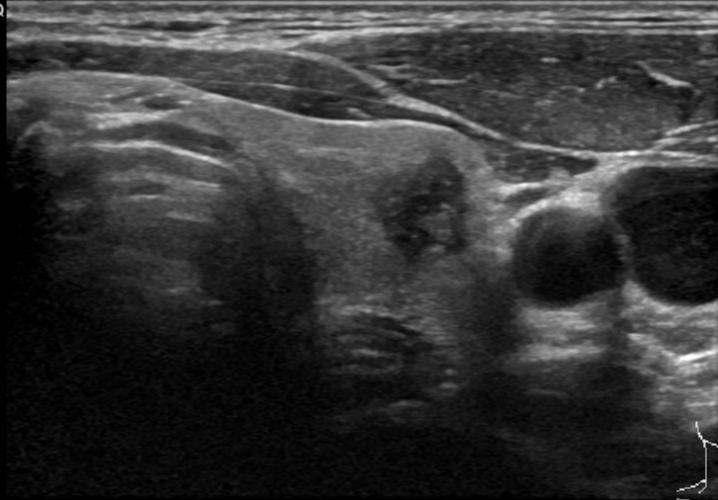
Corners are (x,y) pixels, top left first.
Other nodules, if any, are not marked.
This is a B-mode ultrasound image of the thyroid gland.
FINDINGS
The nodule is at (368,140) to (477,262).
BIOPSY
Malignant nodule.